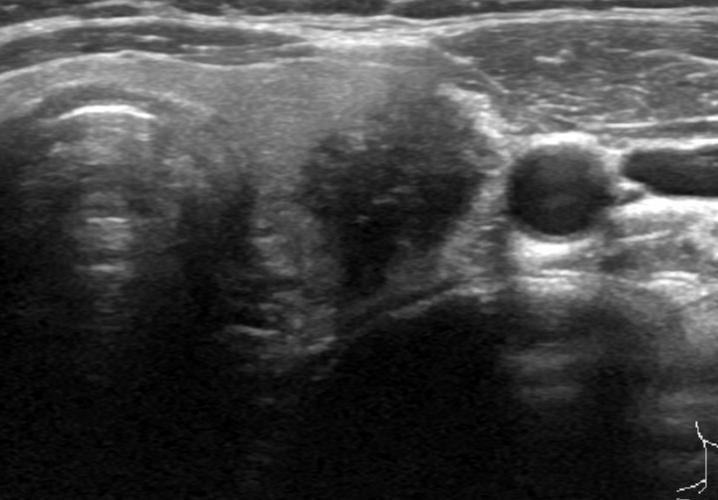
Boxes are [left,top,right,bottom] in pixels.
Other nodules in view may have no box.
Thyroid sonogram, B-mode.
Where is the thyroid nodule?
[292,105,478,266]
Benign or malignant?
Biopsy showed a malignant nodule.